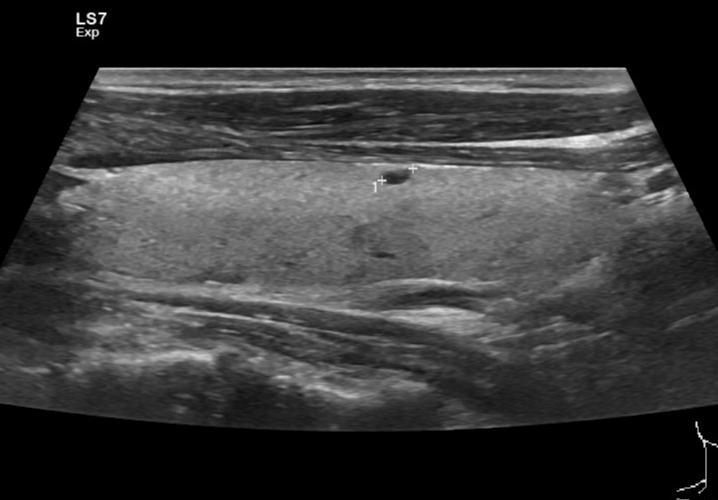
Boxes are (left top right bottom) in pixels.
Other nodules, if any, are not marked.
Neck ultrasound showing the thyroid, grey scale.
Thyroid nodule at (377 163 416 187). Its width is under a tenth of the image's. Biopsy result: benign.